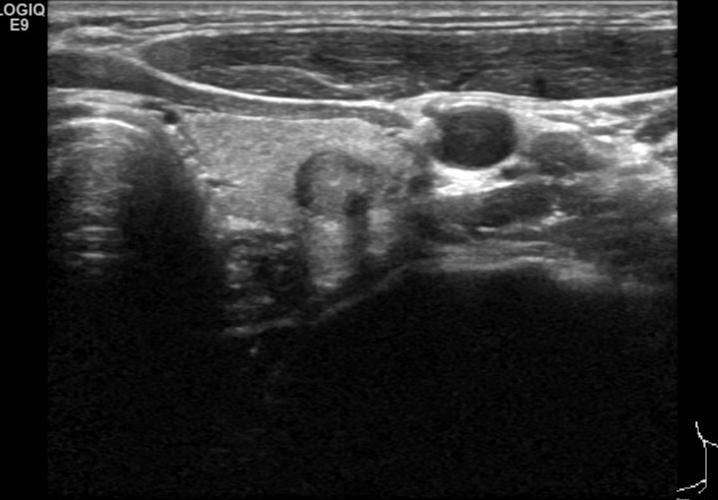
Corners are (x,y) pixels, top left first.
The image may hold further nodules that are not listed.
B-mode thyroid ultrasound.
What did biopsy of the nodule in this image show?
Malignant on biopsy.
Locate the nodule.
(285,139) to (400,231)